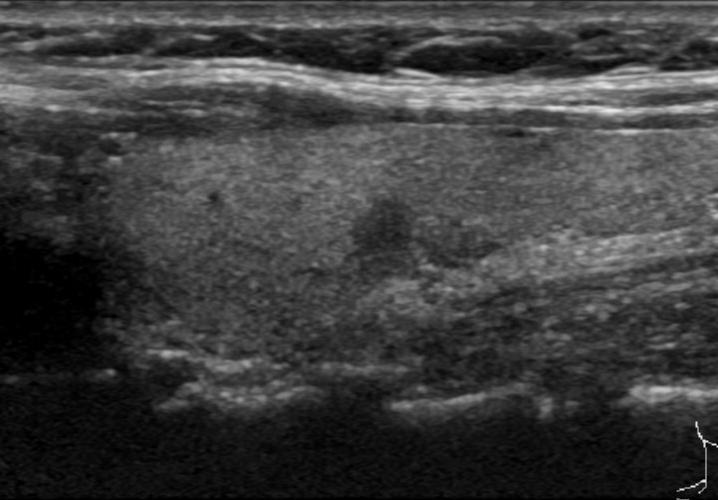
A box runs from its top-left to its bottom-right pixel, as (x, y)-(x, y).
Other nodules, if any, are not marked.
Ultrasound of the thyroid gland, two-dimensional grey-scale view.
Malignant nodule (biopsy-confirmed): (344, 194)-(436, 276).